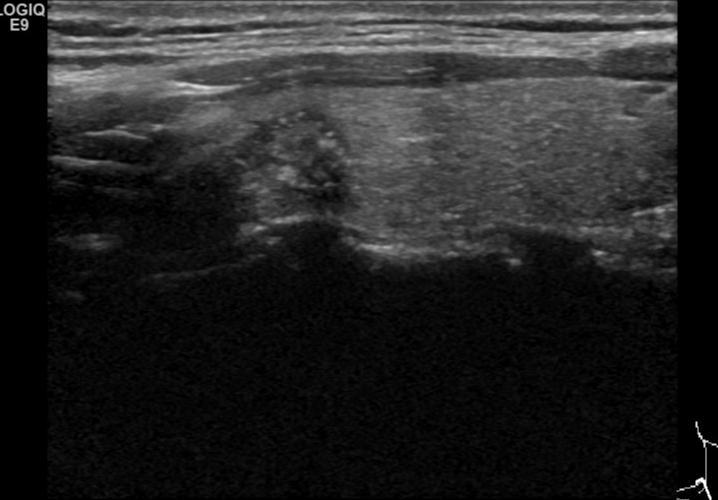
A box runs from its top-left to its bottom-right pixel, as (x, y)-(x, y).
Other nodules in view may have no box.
B-mode thyroid ultrasound.
There is a thyroid nodule at (229, 103)-(356, 207). Biopsy confirmed a malignant nodule.